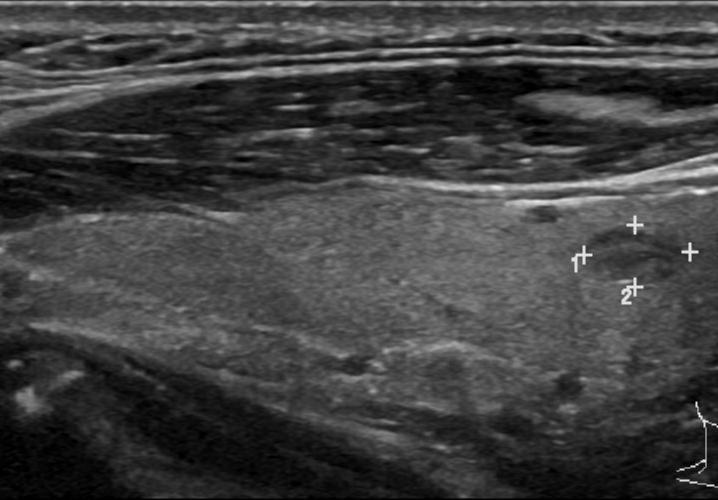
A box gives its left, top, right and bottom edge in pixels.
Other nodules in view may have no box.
This is a B-mode ultrasound image of the thyroid gland.
{"nodules": [{"box": [585, 224, 681, 283]}], "biopsy": "benign"}